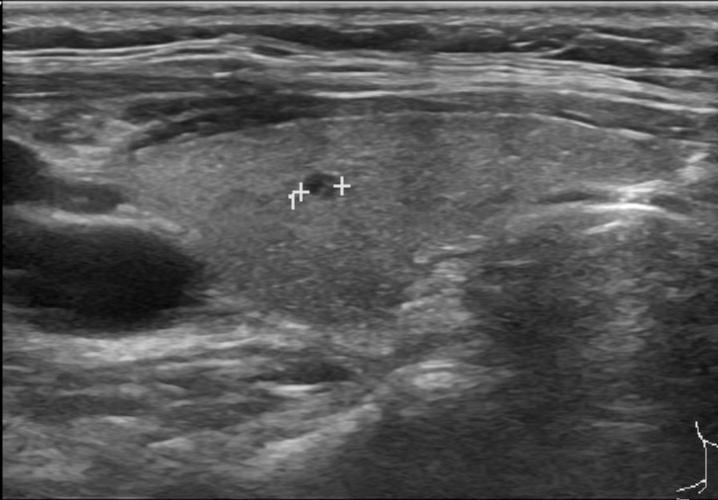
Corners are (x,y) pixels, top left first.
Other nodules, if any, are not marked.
Grey-scale thyroid ultrasound image.
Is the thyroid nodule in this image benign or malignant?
Benign.
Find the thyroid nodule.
At (300,166) to (338,206).